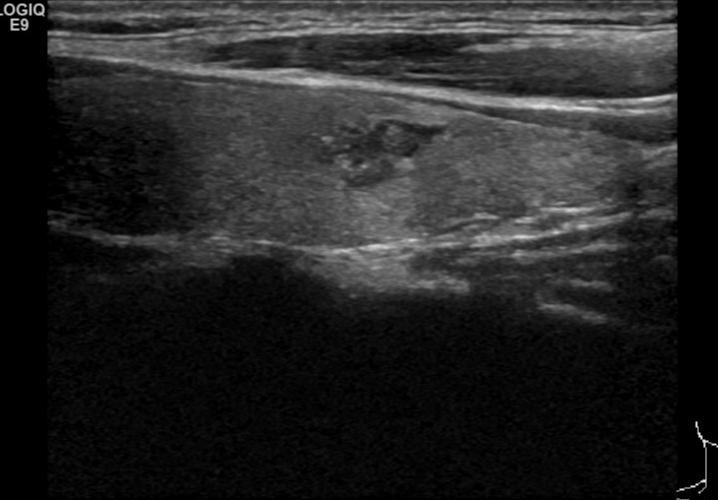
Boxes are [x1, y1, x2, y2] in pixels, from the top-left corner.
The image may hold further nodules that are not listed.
B-mode thyroid ultrasound.
biopsy: malignant
nodule box: [308, 102, 445, 191]